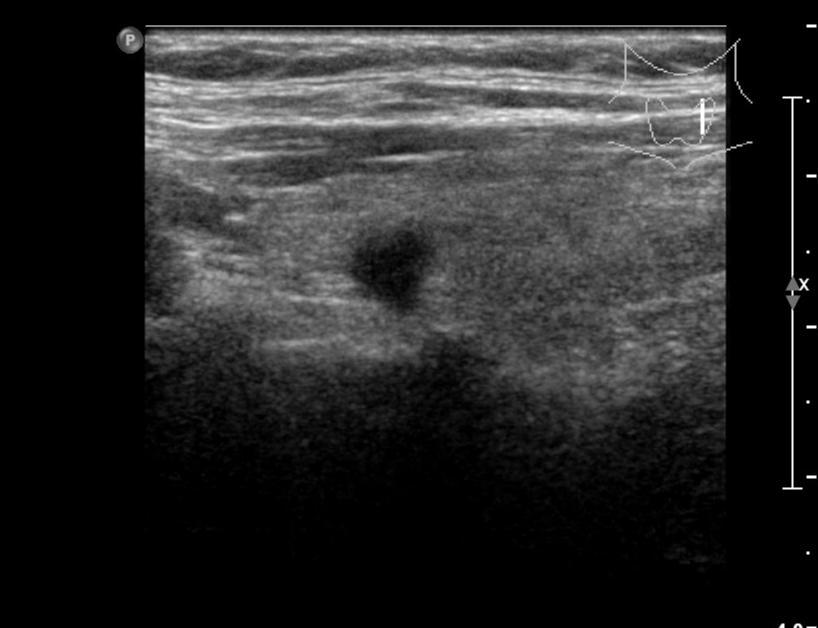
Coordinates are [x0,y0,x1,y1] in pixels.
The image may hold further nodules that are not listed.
Ultrasound of the thyroid gland, two-dimensional grey-scale view.
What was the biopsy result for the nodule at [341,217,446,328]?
It was malignant on biopsy.